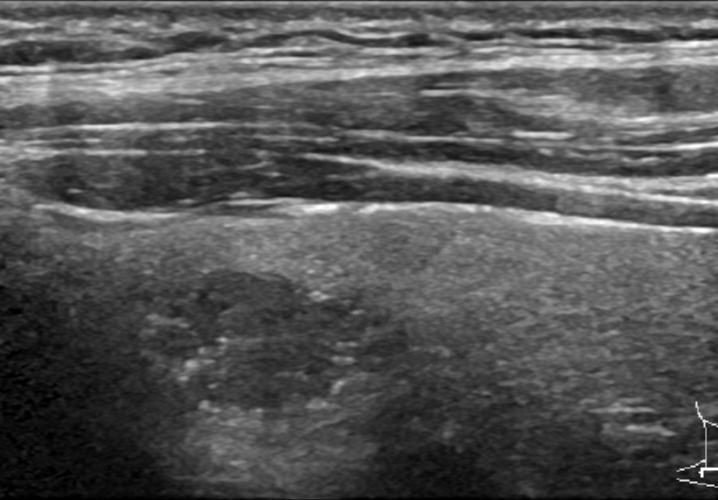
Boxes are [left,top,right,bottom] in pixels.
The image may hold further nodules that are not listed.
Neck ultrasound showing the thyroid, grey scale.
FINDINGS
A thyroid nodule is seen at [174,264,378,431].
BIOPSY
Malignant nodule.